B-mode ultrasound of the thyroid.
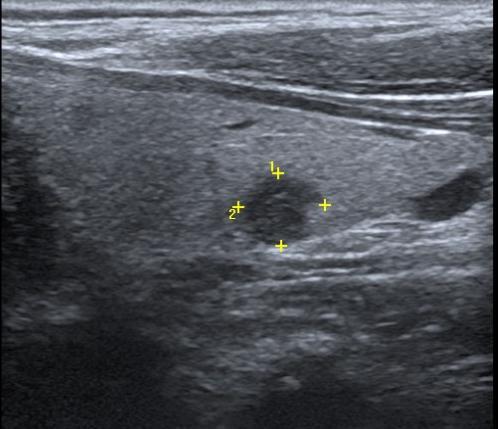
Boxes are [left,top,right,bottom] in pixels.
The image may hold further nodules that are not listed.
nodule box: [240,176,323,244]
biopsy: malignant